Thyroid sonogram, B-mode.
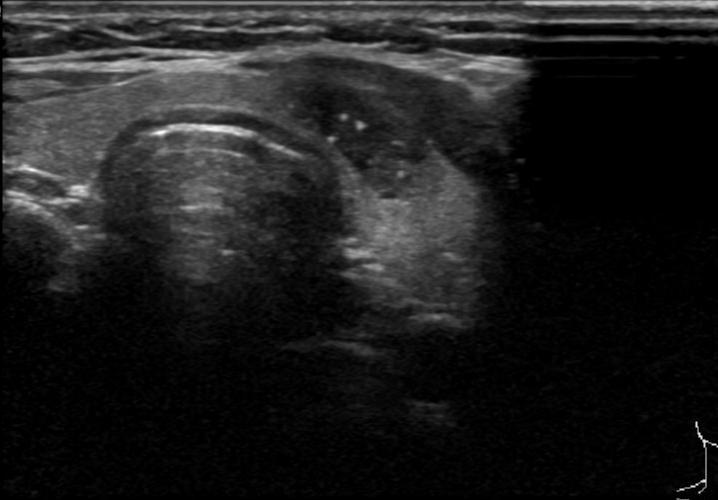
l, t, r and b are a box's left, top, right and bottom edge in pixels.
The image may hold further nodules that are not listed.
Ultrasound: A thyroid nodule is seen at (l=287, t=72, r=442, b=214).
Biopsy: Malignant nodule.